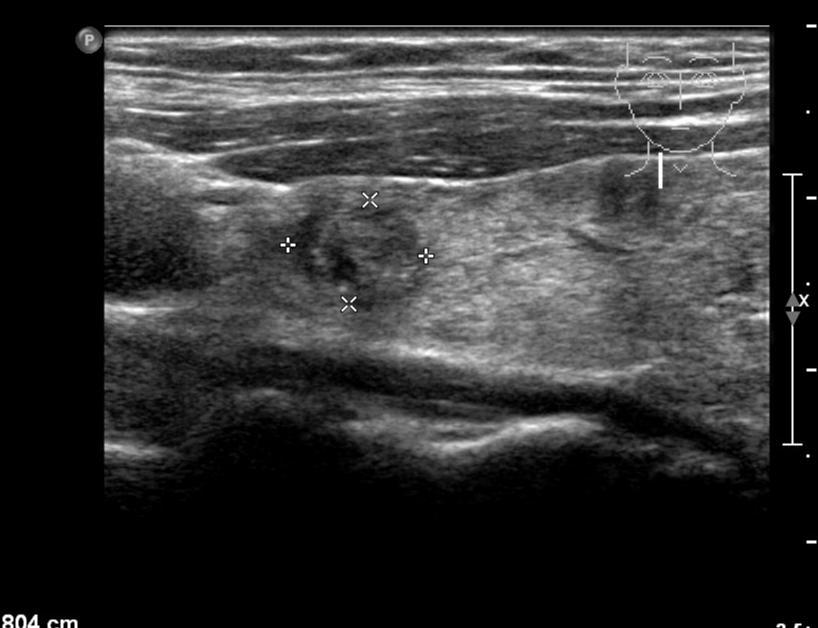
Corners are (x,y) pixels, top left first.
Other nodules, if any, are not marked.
Grey-scale thyroid ultrasound image.
Malignant nodule (biopsy-confirmed): (294,193) to (418,299).